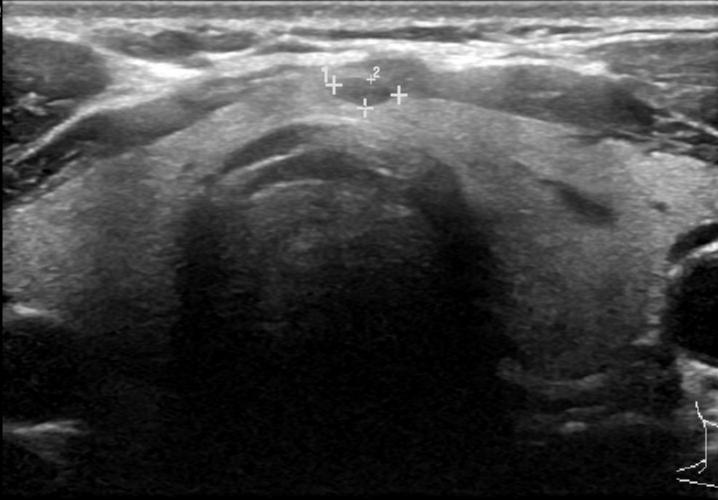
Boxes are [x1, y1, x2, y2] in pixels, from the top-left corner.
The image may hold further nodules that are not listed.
Grey-scale thyroid ultrasound image.
nodule box: [335, 69, 393, 108]
biopsy: benign